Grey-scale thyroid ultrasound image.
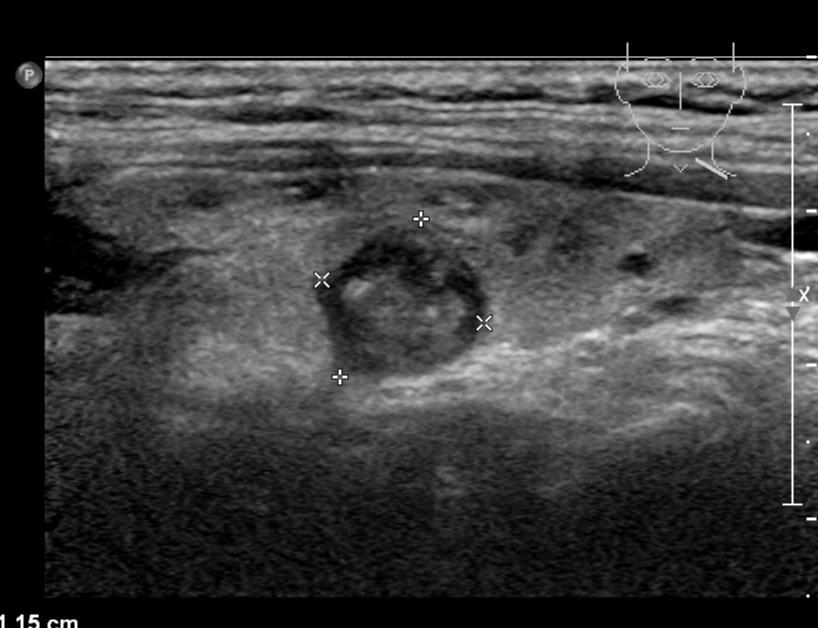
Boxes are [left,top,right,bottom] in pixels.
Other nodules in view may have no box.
Finding: A thyroid nodule is seen at [316,220,493,383].
Outcome: Malignant nodule.